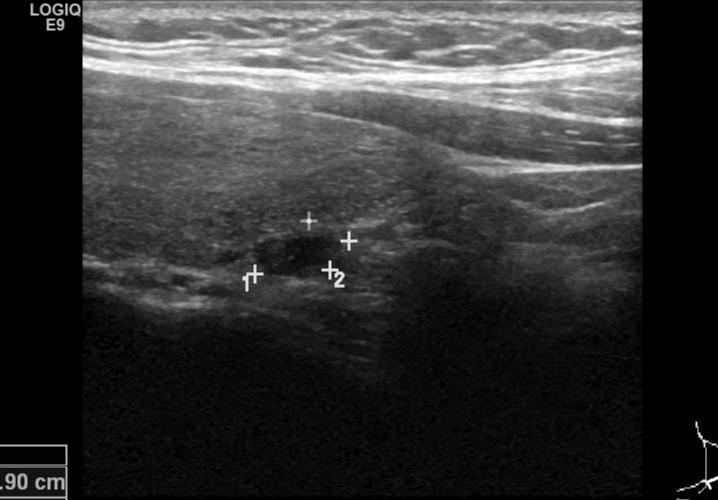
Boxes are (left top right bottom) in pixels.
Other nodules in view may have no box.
B-mode ultrasound of the thyroid.
The nodule is at (255 230 340 275). It spans about an eighth of the image width. Biopsy result: benign.